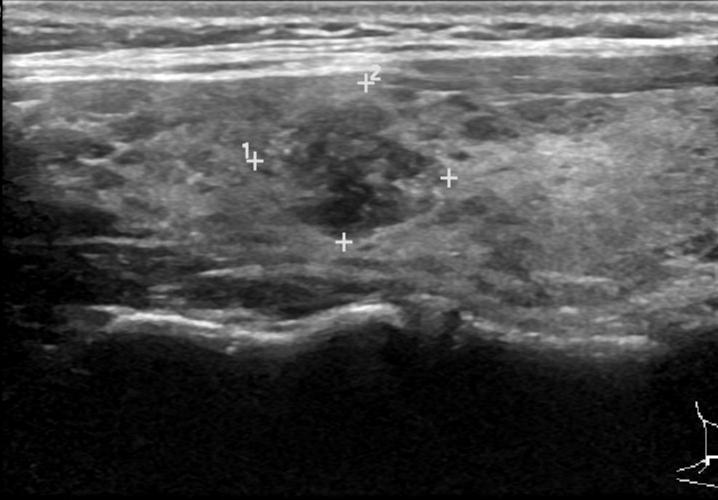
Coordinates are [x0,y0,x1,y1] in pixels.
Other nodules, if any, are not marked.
Thyroid sonogram, B-mode.
{"nodules": [{"box": [260,87,448,243]}], "biopsy": "malignant"}